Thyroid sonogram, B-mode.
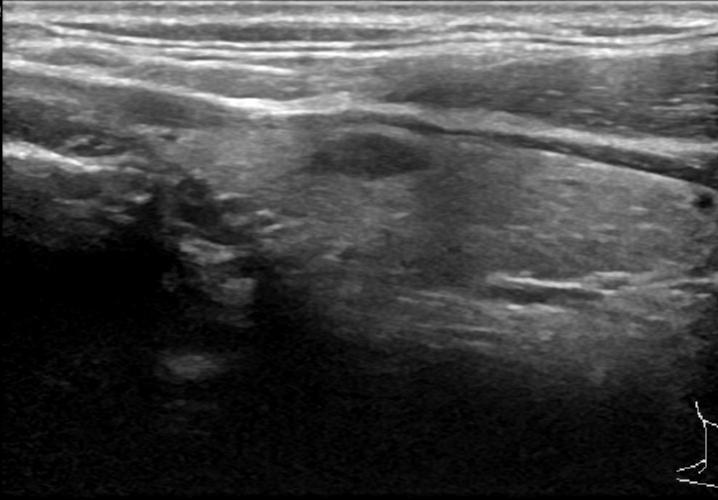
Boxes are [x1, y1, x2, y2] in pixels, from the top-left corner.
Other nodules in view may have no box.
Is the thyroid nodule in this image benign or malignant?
Benign.
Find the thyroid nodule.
The nodule is at [300, 125, 426, 181].